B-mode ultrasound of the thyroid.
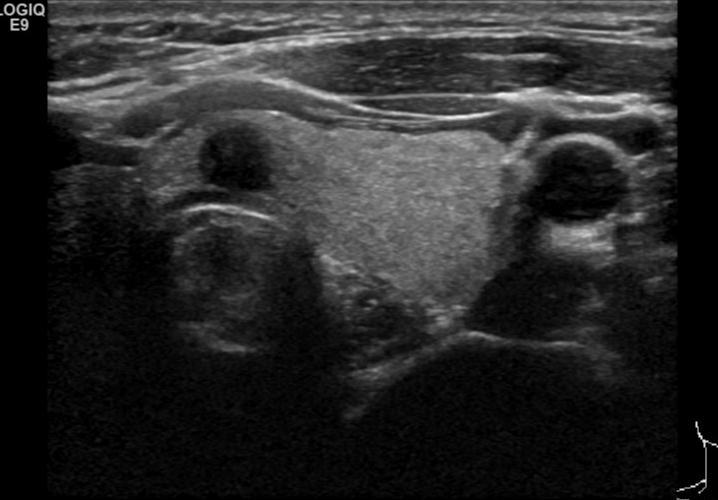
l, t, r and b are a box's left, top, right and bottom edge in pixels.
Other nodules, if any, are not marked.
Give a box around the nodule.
(l=187, t=117, r=289, b=203)
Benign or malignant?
It was malignant on biopsy.